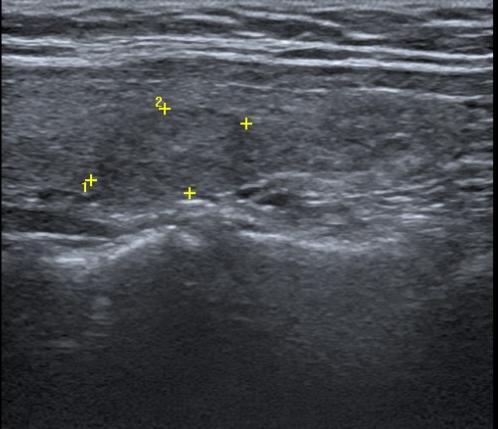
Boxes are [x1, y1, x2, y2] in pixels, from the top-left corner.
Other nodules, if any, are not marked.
Thyroid sonogram, B-mode.
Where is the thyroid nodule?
The nodule is at [87, 111, 243, 199].
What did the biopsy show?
Benign on biopsy.